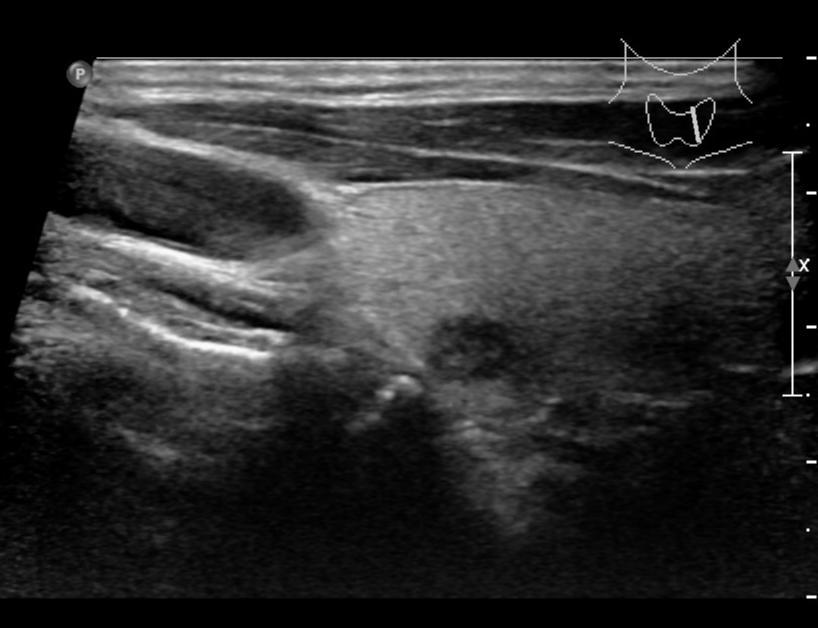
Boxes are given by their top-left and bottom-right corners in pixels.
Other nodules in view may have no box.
Neck ultrasound showing the thyroid, grey scale.
FINDINGS
The nodule is at (414,309) to (529,384).
BIOPSY
Malignant nodule.